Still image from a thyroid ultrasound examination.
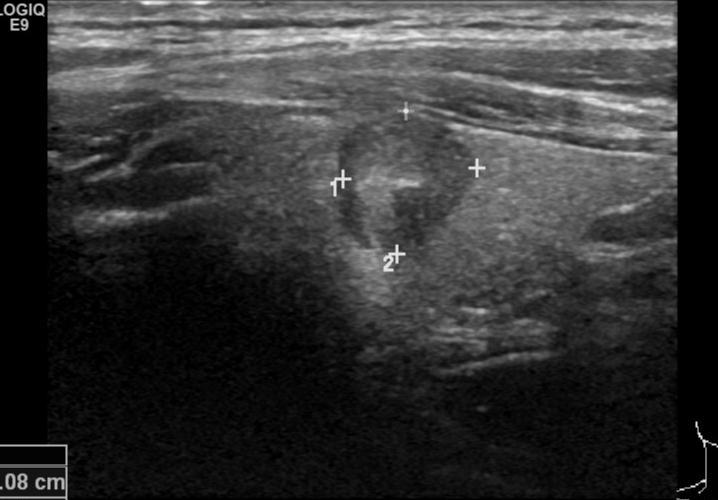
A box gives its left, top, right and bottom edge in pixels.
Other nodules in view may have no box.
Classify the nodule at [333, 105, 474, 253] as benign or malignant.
Biopsy showed a malignant nodule.